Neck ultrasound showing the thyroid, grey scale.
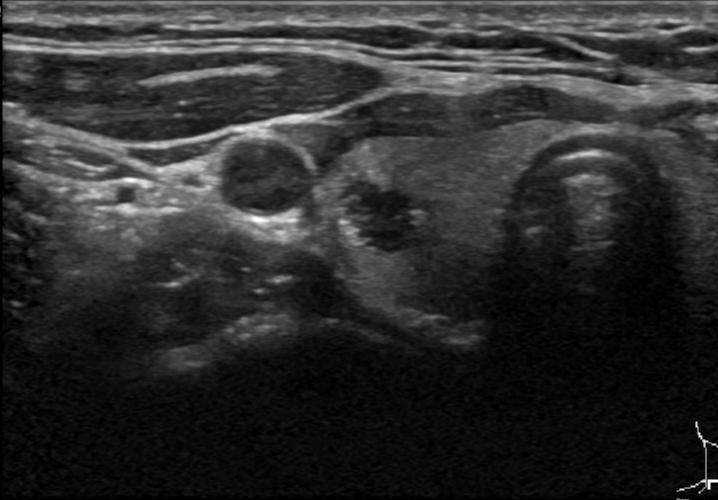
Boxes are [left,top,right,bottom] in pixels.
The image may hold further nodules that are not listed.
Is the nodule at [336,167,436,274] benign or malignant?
Biopsy showed a malignant nodule.